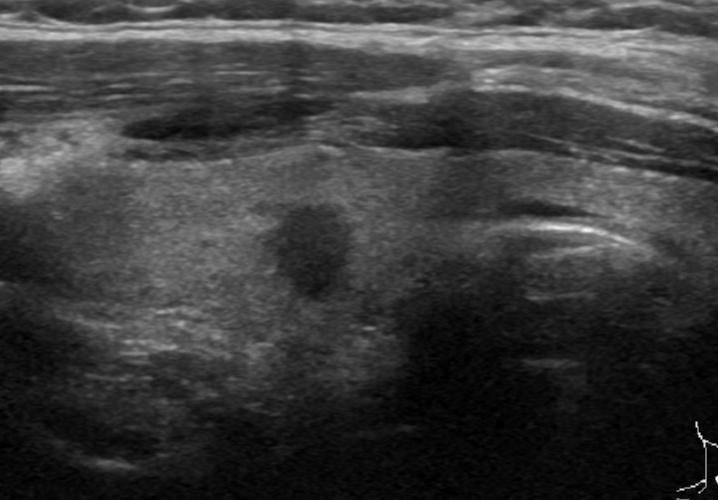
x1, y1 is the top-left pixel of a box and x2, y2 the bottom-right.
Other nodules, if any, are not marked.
Ultrasound of the thyroid gland, two-dimensional grey-scale view.
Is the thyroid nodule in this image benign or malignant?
Malignant.
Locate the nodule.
The nodule is at (x1=258 y1=193 x2=359 y2=305).